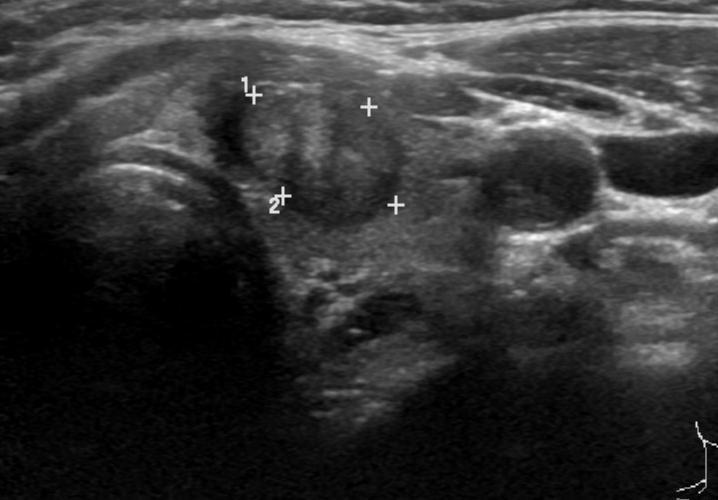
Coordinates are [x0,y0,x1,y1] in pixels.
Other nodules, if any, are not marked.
Thyroid sonogram, B-mode.
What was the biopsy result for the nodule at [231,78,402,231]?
Biopsy showed a malignant nodule.